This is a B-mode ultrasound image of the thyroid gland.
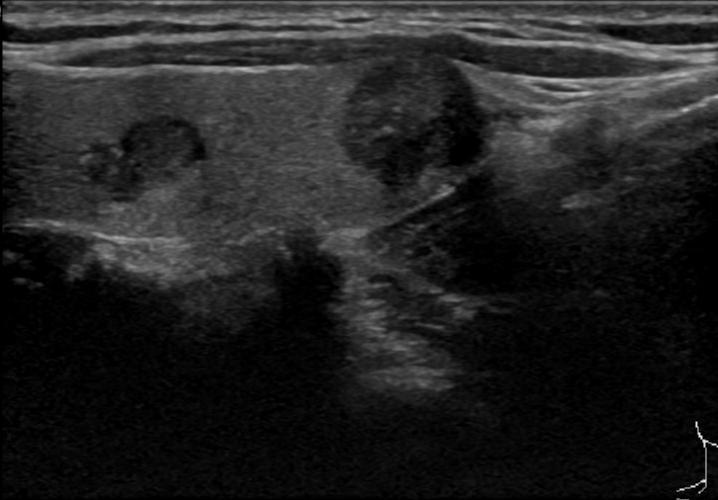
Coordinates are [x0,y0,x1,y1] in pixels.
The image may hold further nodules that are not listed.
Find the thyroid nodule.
[333,53,501,199]
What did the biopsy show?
It was malignant on biopsy.